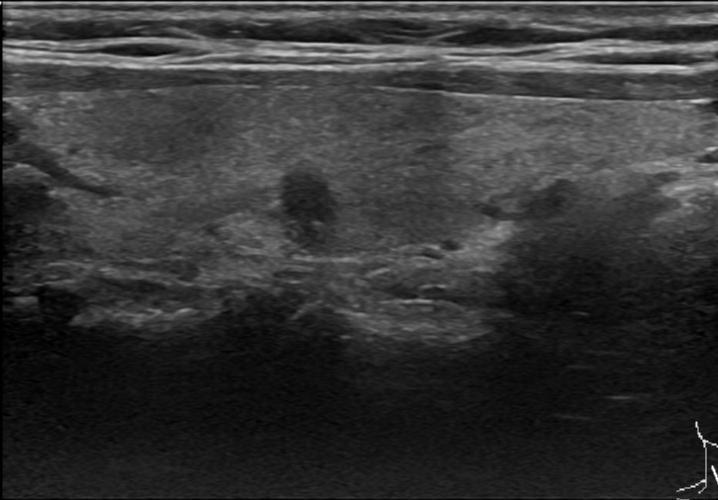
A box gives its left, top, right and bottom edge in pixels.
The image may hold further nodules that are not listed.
Neck ultrasound showing the thyroid, grey scale.
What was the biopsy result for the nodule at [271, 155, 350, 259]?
Malignant on biopsy.